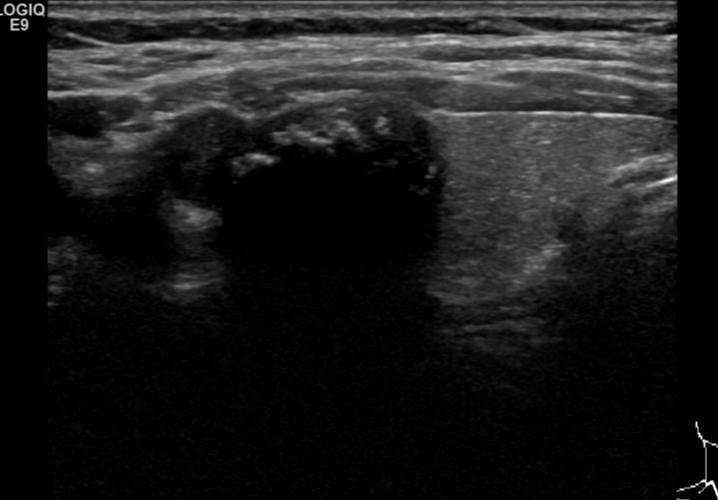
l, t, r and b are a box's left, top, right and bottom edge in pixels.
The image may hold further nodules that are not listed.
Neck ultrasound showing the thyroid, grey scale.
FINDINGS
A nodule lies at (l=152, t=88, r=457, b=263). Its width is about two fifths of the image's.
BIOPSY
Malignant nodule.